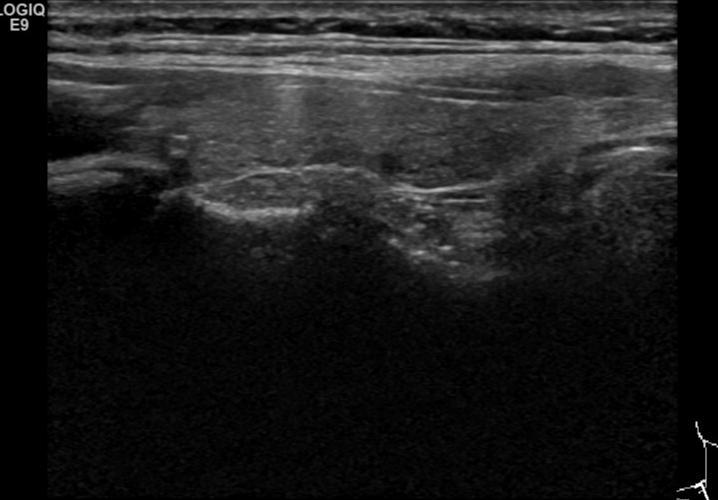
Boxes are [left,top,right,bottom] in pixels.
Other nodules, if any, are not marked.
Neck ultrasound showing the thyroid, grey scale.
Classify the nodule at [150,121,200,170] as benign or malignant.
Benign.